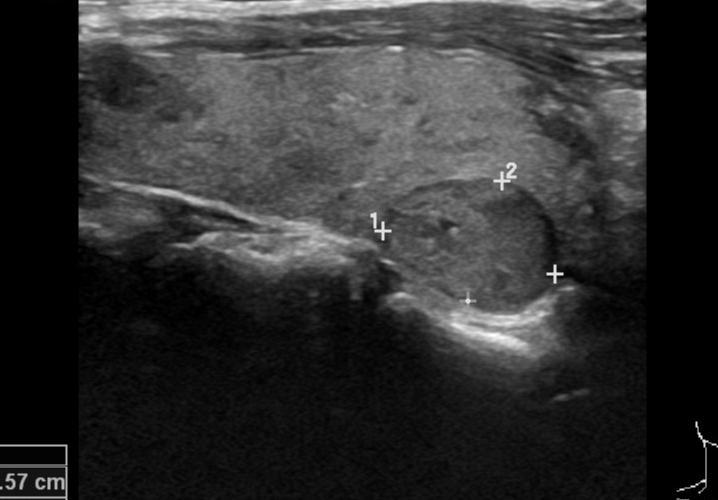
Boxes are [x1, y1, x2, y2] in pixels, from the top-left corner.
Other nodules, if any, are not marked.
Neck ultrasound showing the thyroid, grey scale.
Benign nodule (biopsy-confirmed): [385, 182, 559, 320]. Its width is about a quarter of the image's.